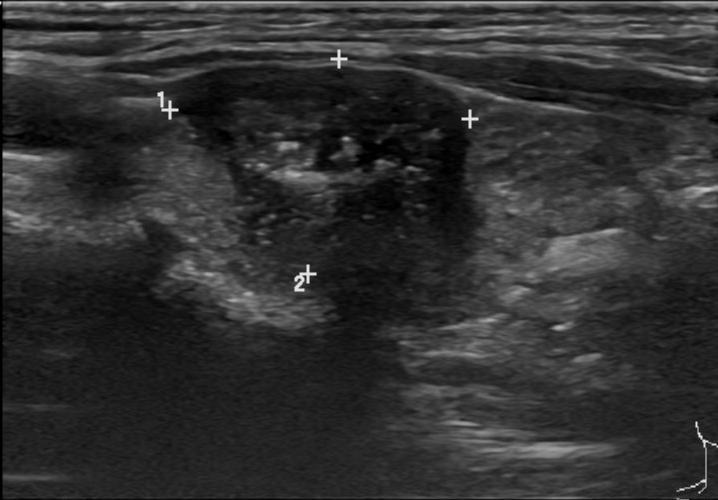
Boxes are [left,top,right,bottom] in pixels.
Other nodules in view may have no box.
Neck ultrasound showing the thyroid, grey scale.
FINDINGS
There is a thyroid nodule at [167,59,490,271]. It spans about two fifths of the image width.
BIOPSY
Malignant.